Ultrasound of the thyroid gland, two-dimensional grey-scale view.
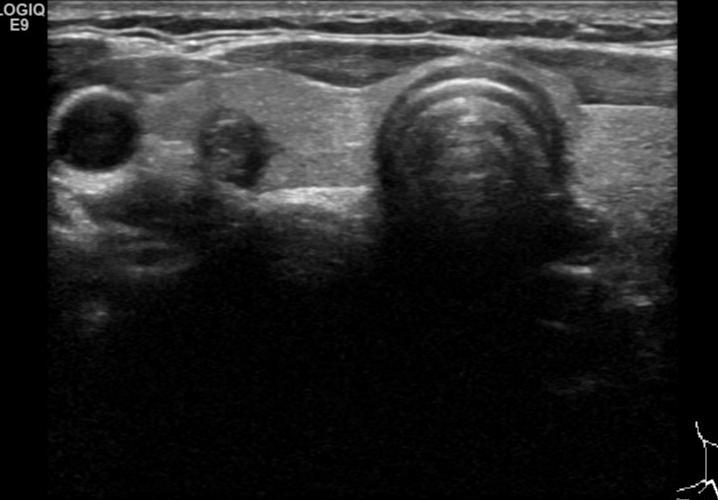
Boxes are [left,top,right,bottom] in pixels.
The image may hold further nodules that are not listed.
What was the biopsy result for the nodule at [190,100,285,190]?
Malignant.